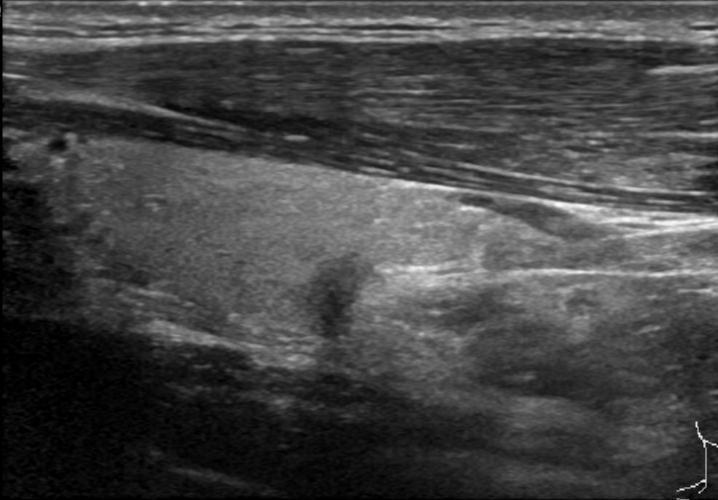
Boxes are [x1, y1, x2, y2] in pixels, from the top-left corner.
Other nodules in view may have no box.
B-mode ultrasound of the thyroid.
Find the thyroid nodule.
The nodule is at [284, 234, 382, 351].
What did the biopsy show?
Malignant.